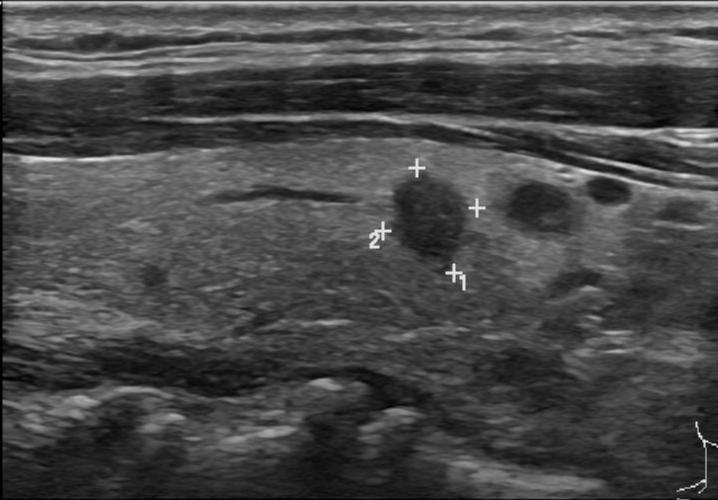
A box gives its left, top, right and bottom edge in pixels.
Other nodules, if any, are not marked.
Neck ultrasound showing the thyroid, grey scale.
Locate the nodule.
[384, 165, 468, 264]
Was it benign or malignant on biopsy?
Malignant.